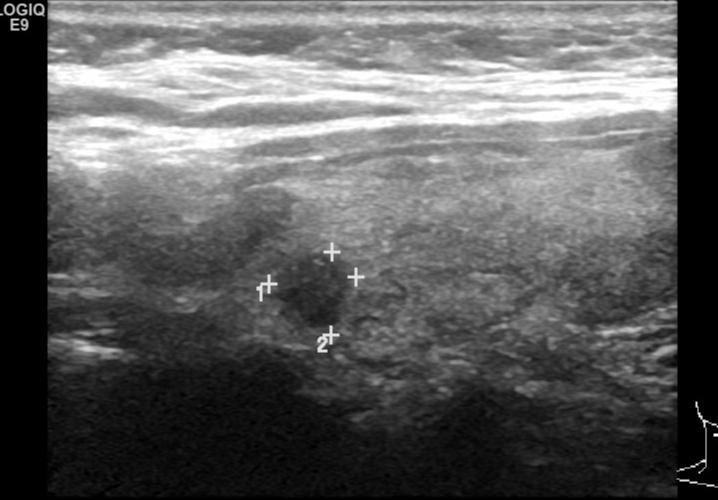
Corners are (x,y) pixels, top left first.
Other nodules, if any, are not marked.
Ultrasound of the thyroid gland, two-dimensional grey-scale view.
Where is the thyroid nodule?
At (271,247) to (346,329).
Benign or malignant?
It was malignant on biopsy.